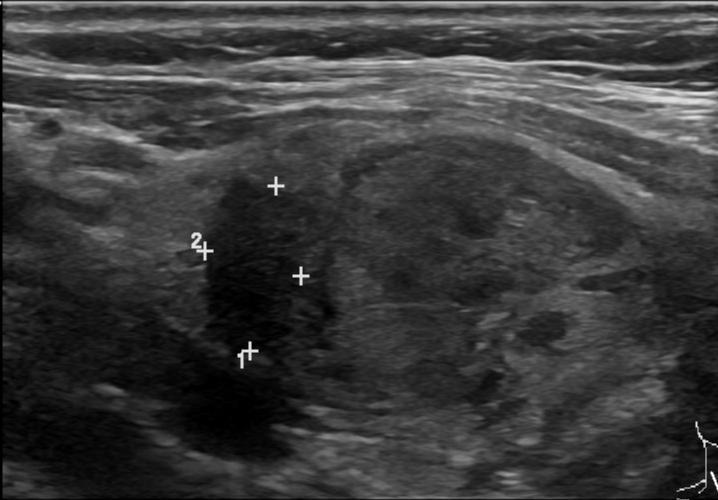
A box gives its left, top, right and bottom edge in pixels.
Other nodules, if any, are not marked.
Still image from a thyroid ultrasound examination.
A thyroid nodule is seen at [206, 170, 303, 362]. It was malignant on biopsy.